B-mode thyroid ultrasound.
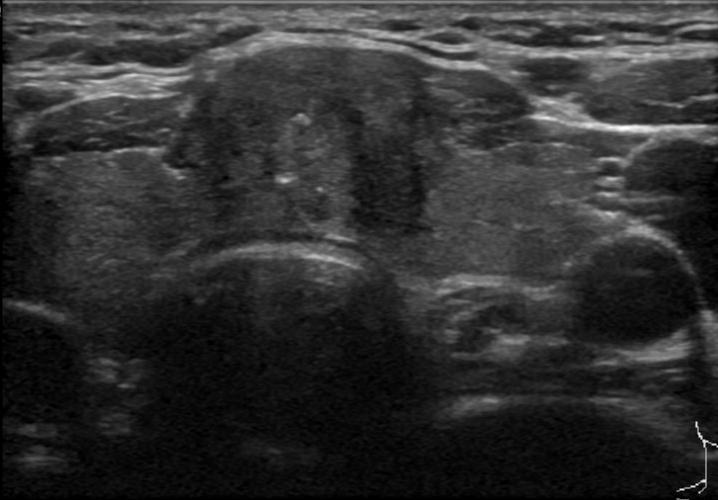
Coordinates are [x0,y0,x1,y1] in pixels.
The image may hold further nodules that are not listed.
{"nodules": [{"box": [158,39,468,248]}], "biopsy": "malignant"}